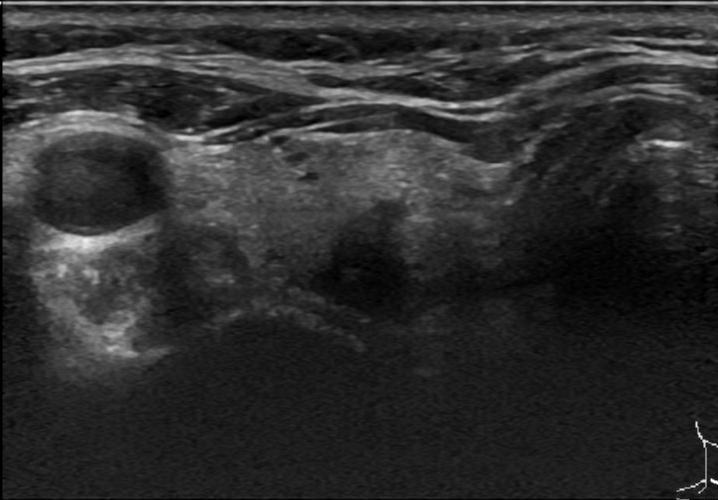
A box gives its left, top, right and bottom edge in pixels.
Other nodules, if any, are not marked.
Still image from a thyroid ultrasound examination.
A thyroid nodule occupies [324, 186, 432, 321]. Biopsy showed it to be malignant.